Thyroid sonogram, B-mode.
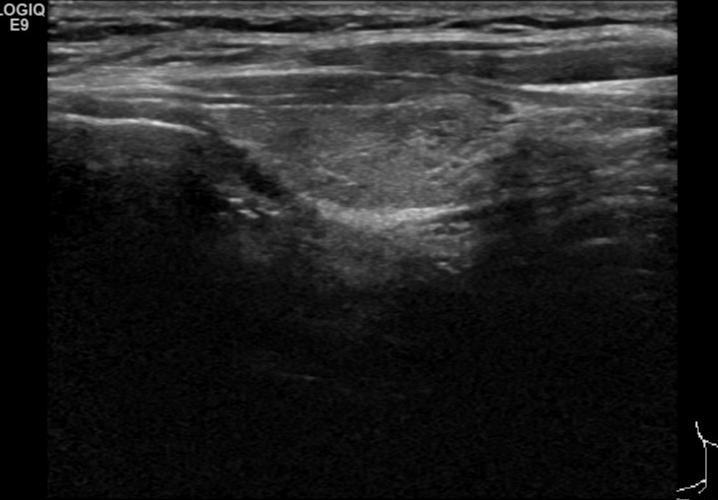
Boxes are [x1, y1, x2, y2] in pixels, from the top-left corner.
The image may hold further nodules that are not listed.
Pathology: benign
Location: [386, 100, 473, 171]